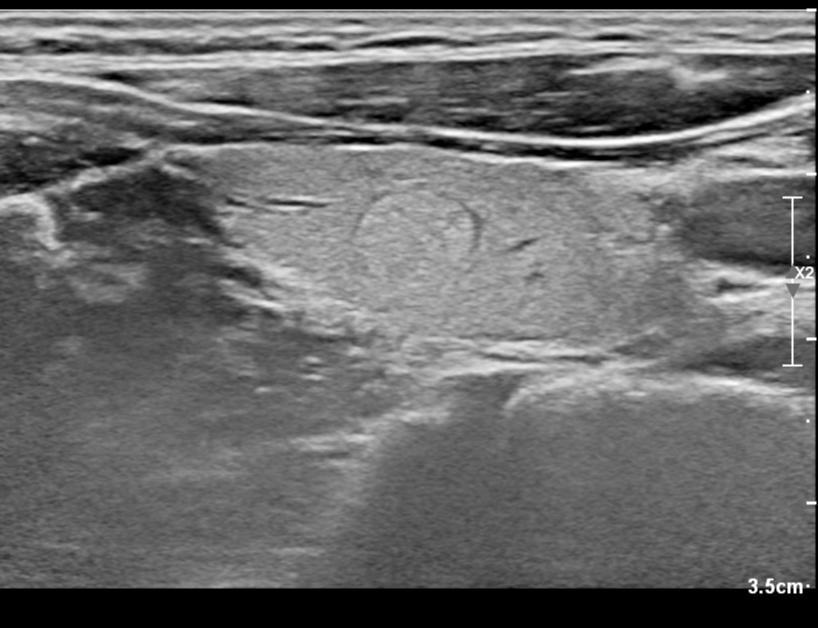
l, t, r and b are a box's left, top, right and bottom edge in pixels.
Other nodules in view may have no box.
Grey-scale thyroid ultrasound image.
Ultrasound: There is a thyroid nodule at (l=346, t=174, r=495, b=296).
Biopsy: Benign nodule.